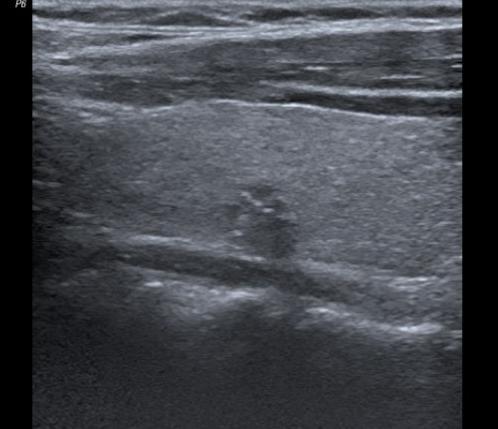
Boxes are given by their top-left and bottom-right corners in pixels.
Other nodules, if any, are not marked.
This is a B-mode ultrasound image of the thyroid gland.
Findings: A thyroid nodule is seen at (217,179) to (308,261).
Pathology: Malignant nodule.